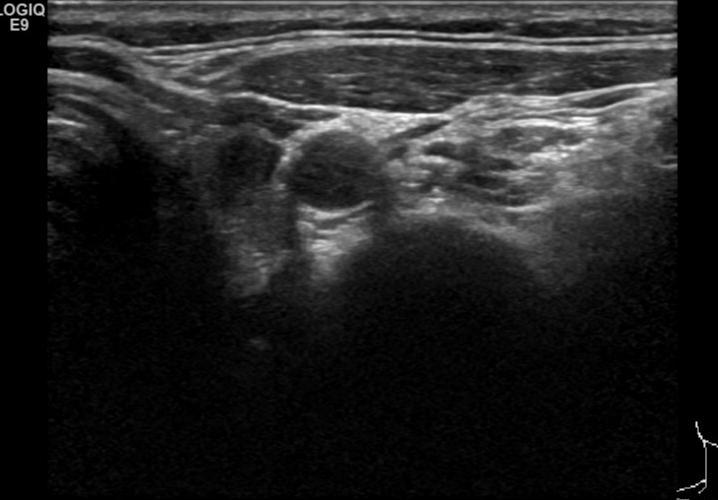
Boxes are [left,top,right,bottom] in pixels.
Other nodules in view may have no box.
Grey-scale thyroid ultrasound image.
{"nodules": [{"box": [192,123,293,202]}], "biopsy": "malignant"}